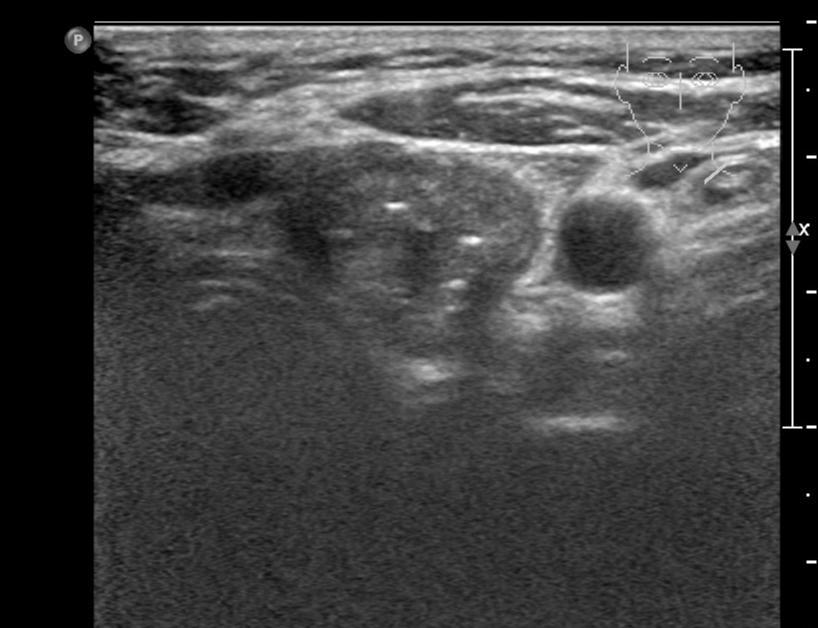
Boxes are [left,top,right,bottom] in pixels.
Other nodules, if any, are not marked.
Ultrasound of the thyroid gland, two-dimensional grey-scale view.
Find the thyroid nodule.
[277,157,549,360]
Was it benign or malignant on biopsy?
Malignant.